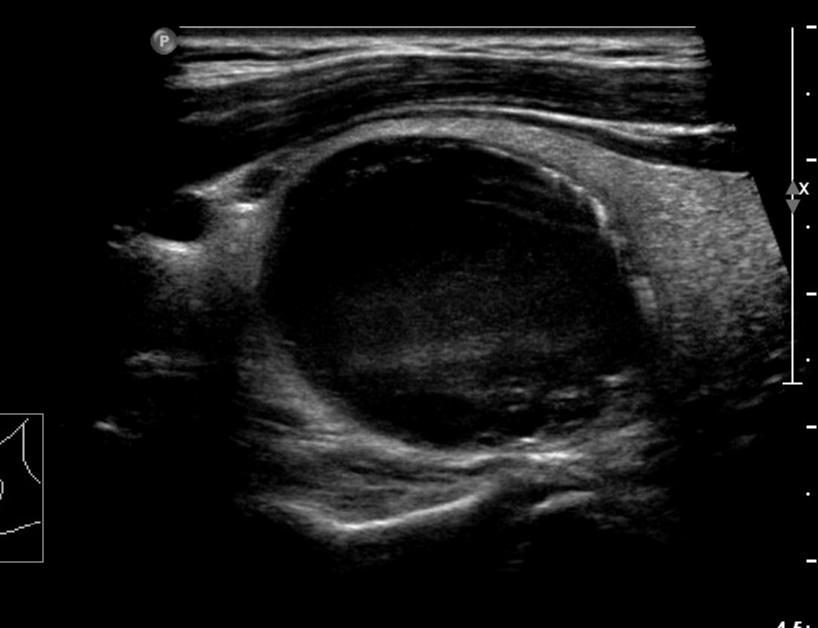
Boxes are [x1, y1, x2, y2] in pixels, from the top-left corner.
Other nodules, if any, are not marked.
This is a B-mode ultrasound image of the thyroid gland.
{"nodules": [{"box": [264, 127, 678, 453]}], "biopsy": "benign"}